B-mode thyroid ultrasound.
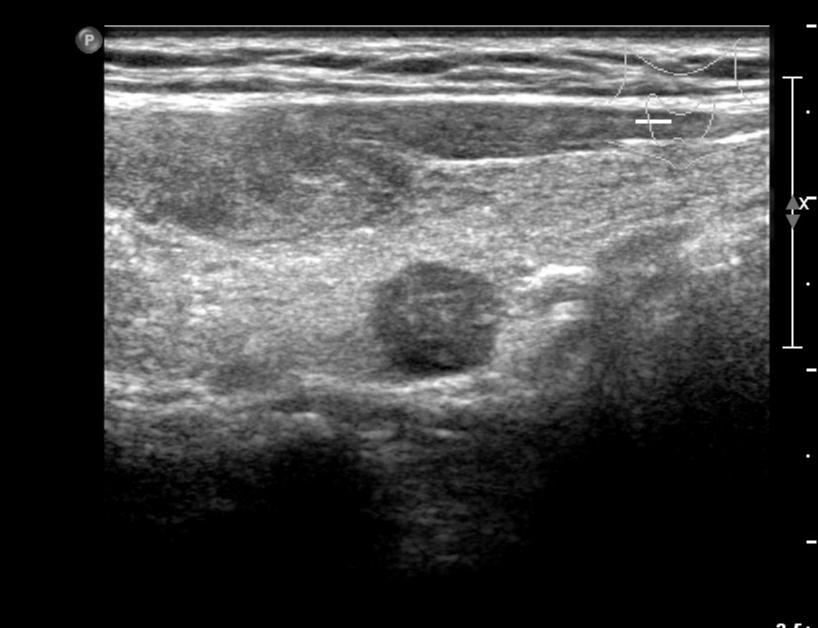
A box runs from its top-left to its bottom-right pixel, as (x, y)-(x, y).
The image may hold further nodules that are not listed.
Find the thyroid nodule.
At (360, 238)-(522, 382).
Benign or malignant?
It was malignant on biopsy.